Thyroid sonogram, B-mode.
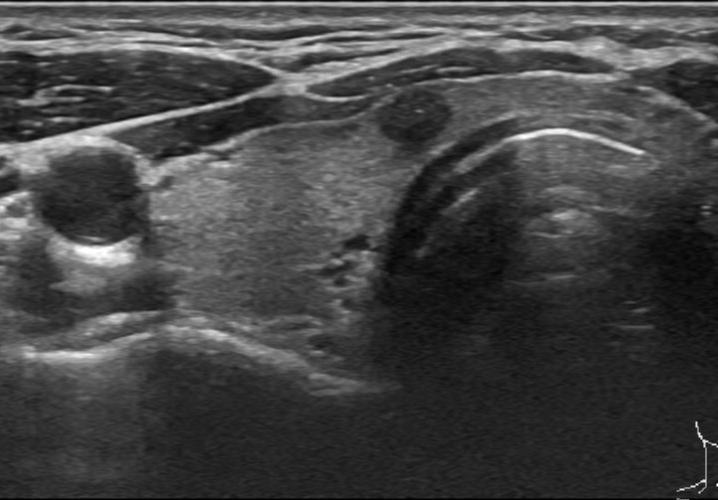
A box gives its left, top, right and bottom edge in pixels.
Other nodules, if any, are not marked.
Thyroid nodule at [365, 79, 463, 148]. Biopsy showed it to be malignant.